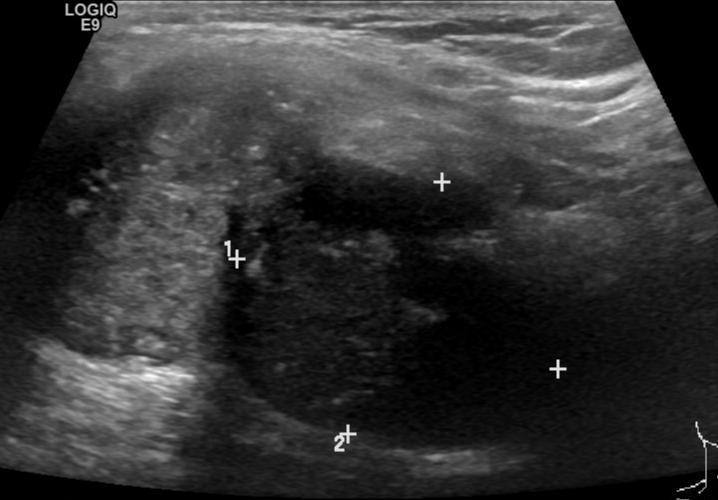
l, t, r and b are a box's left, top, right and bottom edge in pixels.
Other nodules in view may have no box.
Grey-scale thyroid ultrasound image.
Location: (l=234, t=143, r=562, b=454)
Pathology: malignant